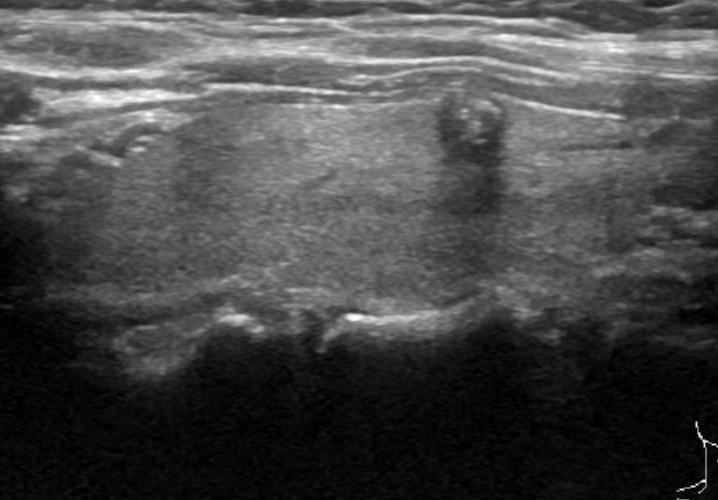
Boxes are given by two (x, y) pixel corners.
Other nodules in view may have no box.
Ultrasound of the thyroid gland, two-dimensional grey-scale view.
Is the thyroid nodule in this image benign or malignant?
Malignant.
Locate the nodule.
(429, 82)-(519, 162)